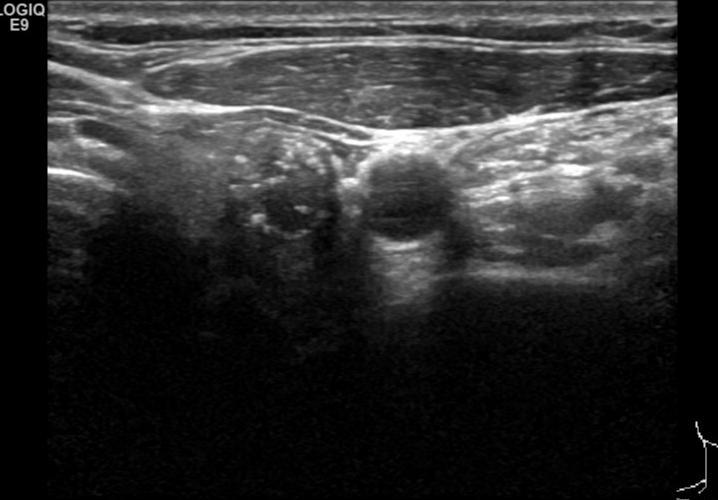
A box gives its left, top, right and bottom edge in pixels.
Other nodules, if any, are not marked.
Neck ultrasound showing the thyroid, grey scale.
Location: [196, 115, 345, 251]
Pathology: malignant